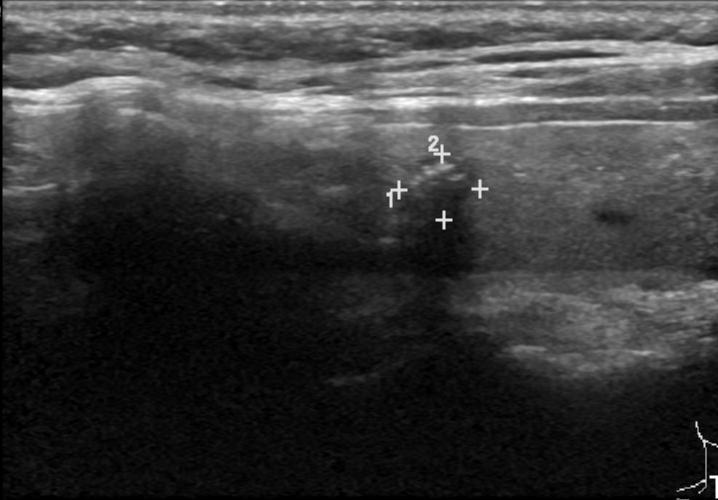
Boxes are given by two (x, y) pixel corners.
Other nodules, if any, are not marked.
Neck ultrasound showing the thyroid, grey scale.
biopsy: malignant
nodule box: (398, 151)-(479, 214)